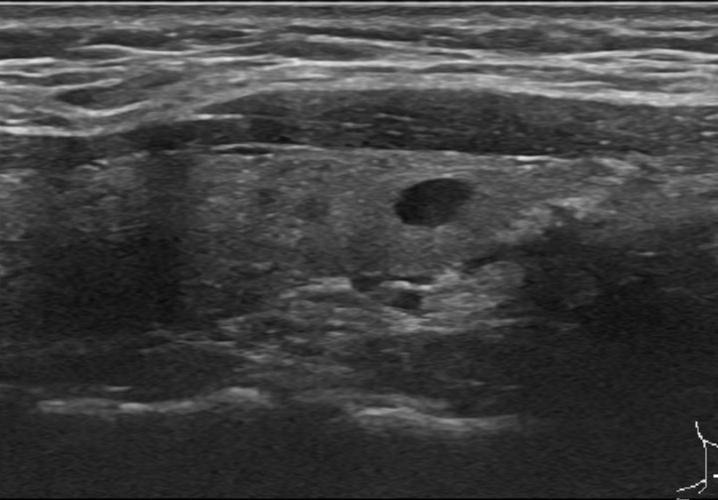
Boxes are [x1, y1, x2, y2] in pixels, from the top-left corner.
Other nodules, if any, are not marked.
B-mode thyroid ultrasound.
{"nodules": [{"box": [393, 162, 477, 234]}], "biopsy": "benign"}